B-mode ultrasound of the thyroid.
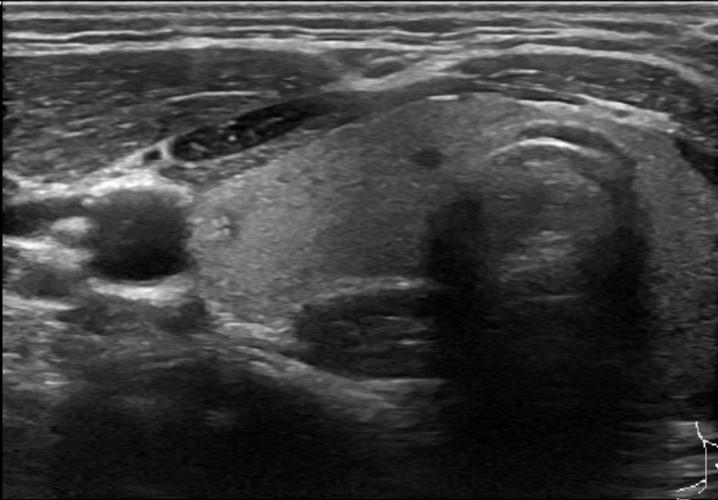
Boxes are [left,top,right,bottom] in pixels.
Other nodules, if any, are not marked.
The nodule is at [405,134,454,182]. Biopsy confirmed a benign nodule.